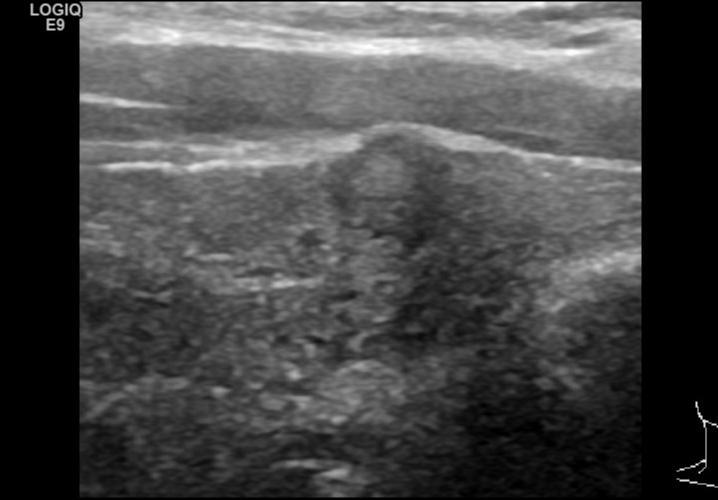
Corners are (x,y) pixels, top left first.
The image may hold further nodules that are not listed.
Thyroid sonogram, B-mode.
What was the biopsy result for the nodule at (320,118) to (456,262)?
Malignant on biopsy.